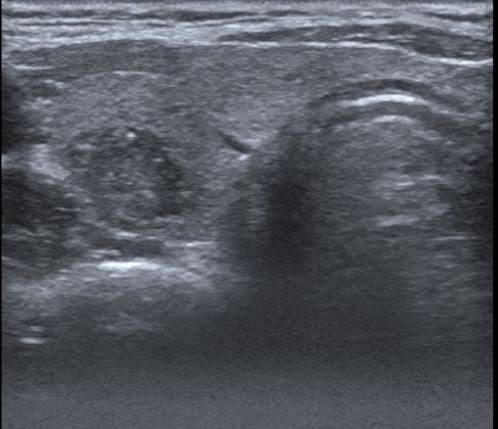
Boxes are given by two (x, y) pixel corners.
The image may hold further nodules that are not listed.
B-mode thyroid ultrasound.
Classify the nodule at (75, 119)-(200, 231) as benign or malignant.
Biopsy showed a malignant nodule.